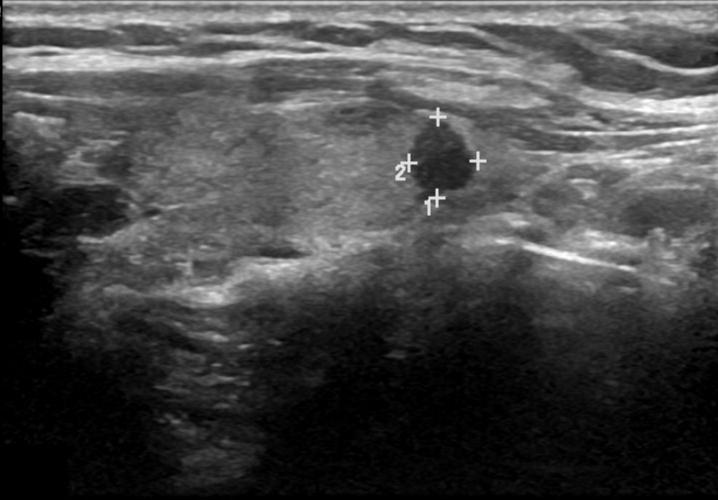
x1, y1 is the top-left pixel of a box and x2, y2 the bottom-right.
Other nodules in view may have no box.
Neck ultrasound showing the thyroid, grey scale.
A malignant thyroid nodule, confirmed by biopsy, at (x1=406 y1=117 x2=472 y2=191).